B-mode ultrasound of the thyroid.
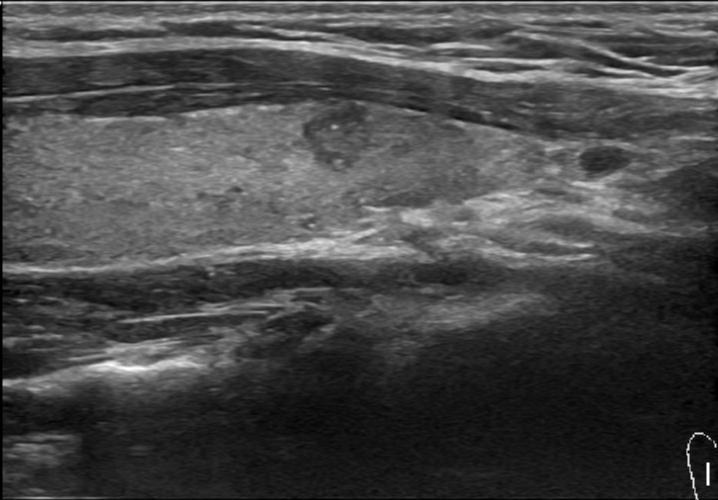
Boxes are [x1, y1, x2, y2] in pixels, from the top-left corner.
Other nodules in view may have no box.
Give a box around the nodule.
[297, 101, 376, 176]
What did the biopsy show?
Malignant.